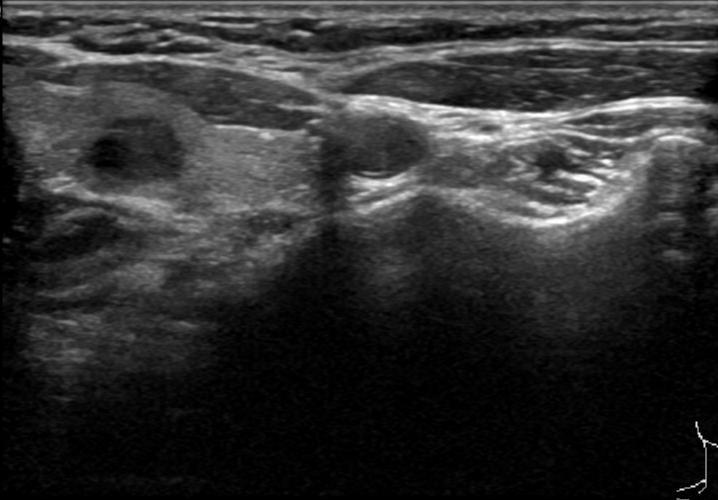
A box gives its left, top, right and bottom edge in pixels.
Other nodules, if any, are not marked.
B-mode thyroid ultrasound.
Biopsy-proven malignant nodule at [72, 113, 191, 190].